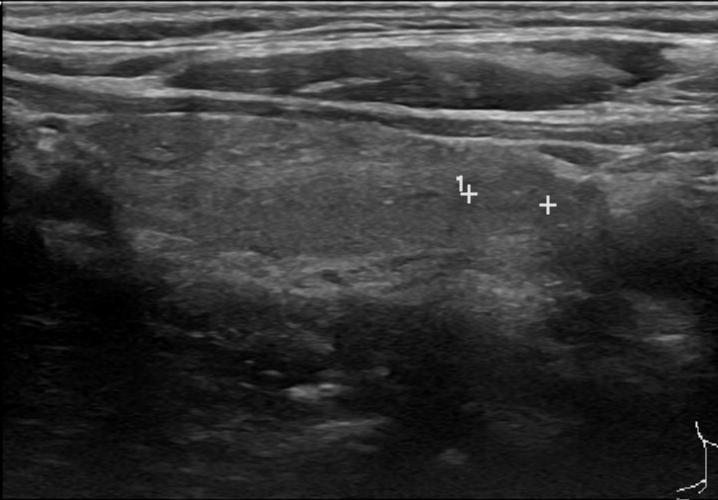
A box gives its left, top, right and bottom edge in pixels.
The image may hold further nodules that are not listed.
Thyroid sonogram, B-mode.
At [470, 162, 542, 220] there is a thyroid nodule that proved benign on biopsy.